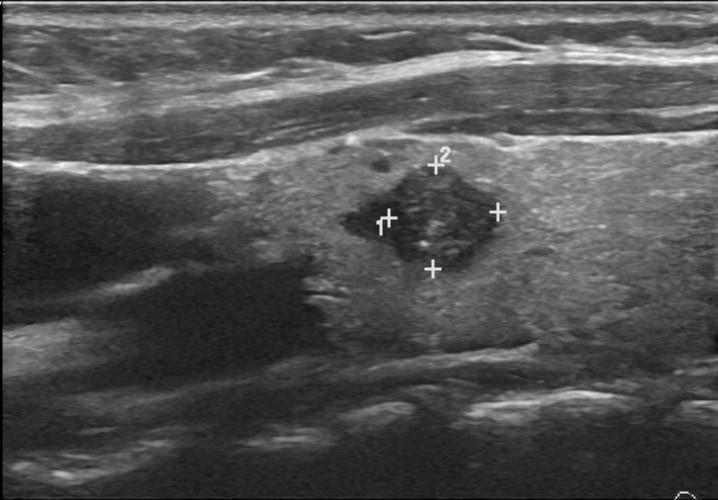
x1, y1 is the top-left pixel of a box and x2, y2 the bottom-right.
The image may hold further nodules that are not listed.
B-mode ultrasound of the thyroid.
Location: (x1=385 y1=163 x2=492 y2=267)
Pathology: malignant